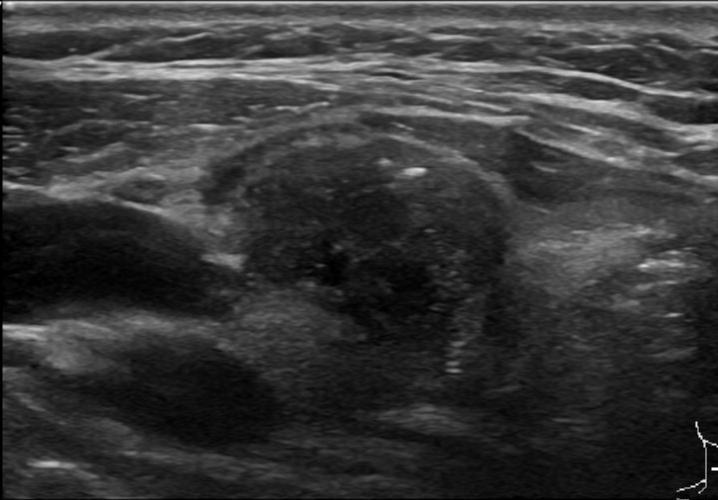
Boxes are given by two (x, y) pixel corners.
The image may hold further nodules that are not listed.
This is a B-mode ultrasound image of the thyroid gland.
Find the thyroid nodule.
The nodule is at (228, 122)-(529, 343).
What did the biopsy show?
Biopsy showed a malignant nodule.